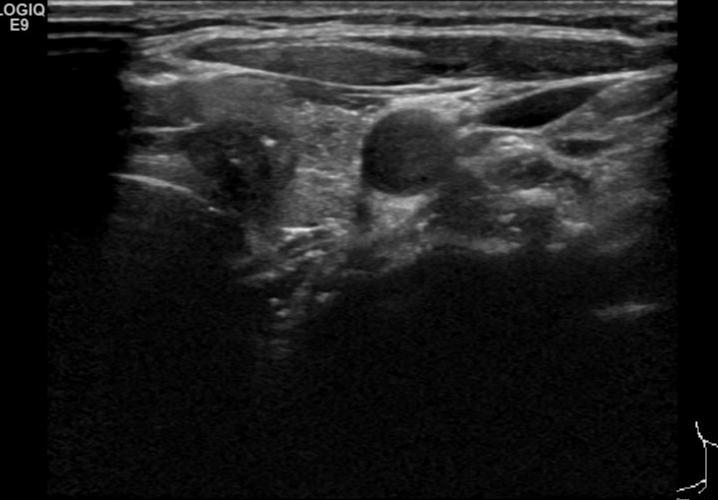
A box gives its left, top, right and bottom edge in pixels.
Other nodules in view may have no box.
Ultrasound of the thyroid gland, two-dimensional grey-scale view.
Nodule: [179, 114, 302, 203]
Biopsy result: malignant